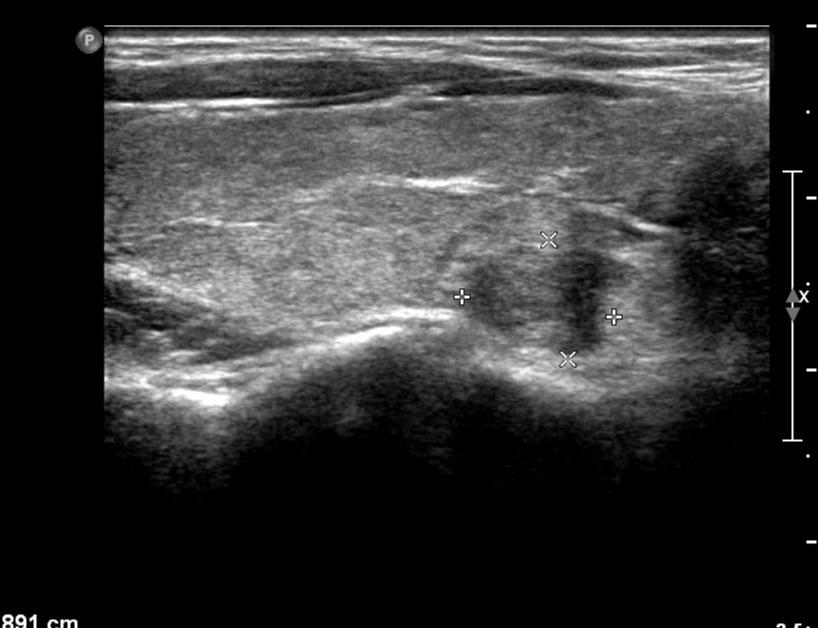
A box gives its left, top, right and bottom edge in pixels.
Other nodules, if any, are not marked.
Neck ultrasound showing the thyroid, grey scale.
A nodule lies at [469, 244, 612, 353]. Malignant on biopsy.